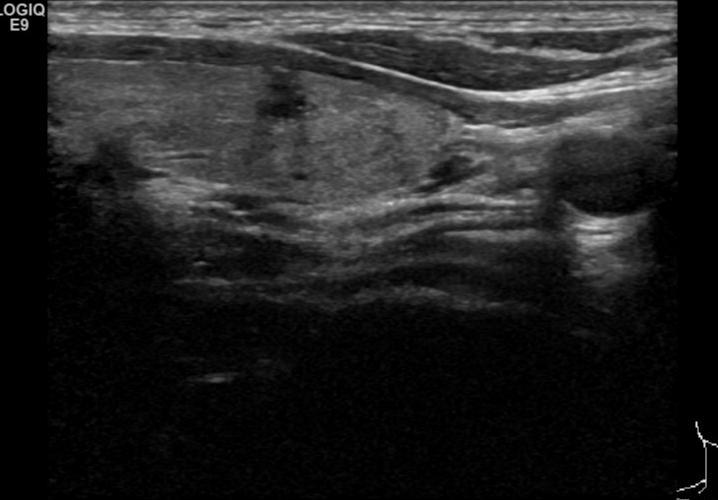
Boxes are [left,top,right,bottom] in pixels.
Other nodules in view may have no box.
Neck ultrasound showing the thyroid, grey scale.
There is a thyroid nodule at [246,58,321,127]. The biopsy-confirmed diagnosis is malignant.